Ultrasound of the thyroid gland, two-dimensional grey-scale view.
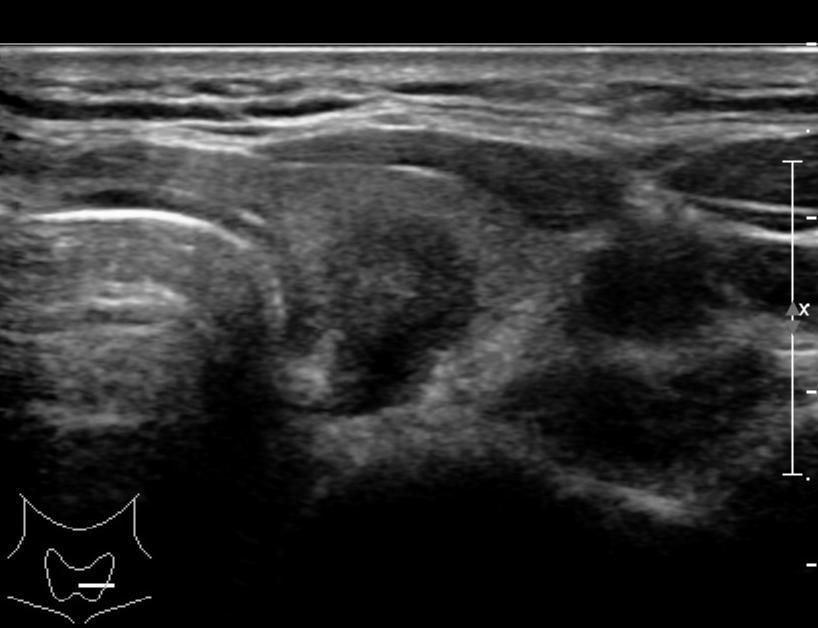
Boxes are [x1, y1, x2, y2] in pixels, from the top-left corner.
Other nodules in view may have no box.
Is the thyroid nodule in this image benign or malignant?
It was malignant on biopsy.
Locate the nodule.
The nodule is at [304, 208, 487, 421].